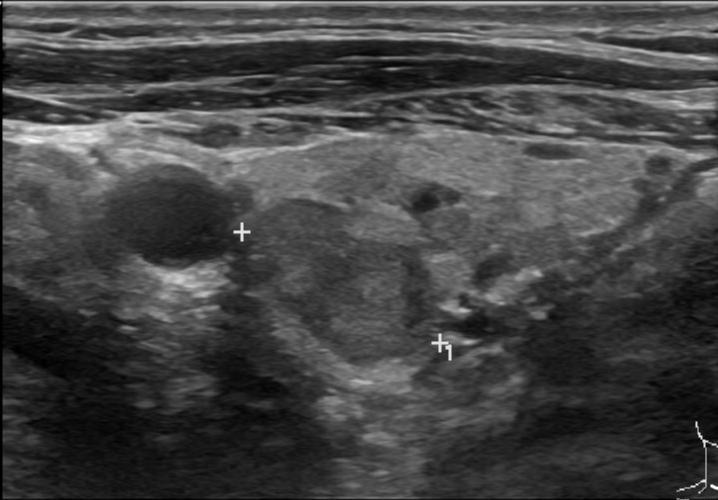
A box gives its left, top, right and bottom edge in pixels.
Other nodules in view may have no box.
Still image from a thyroid ultrasound examination.
Ultrasound: A thyroid nodule is seen at [245, 193, 434, 379].
Biopsy: Benign.